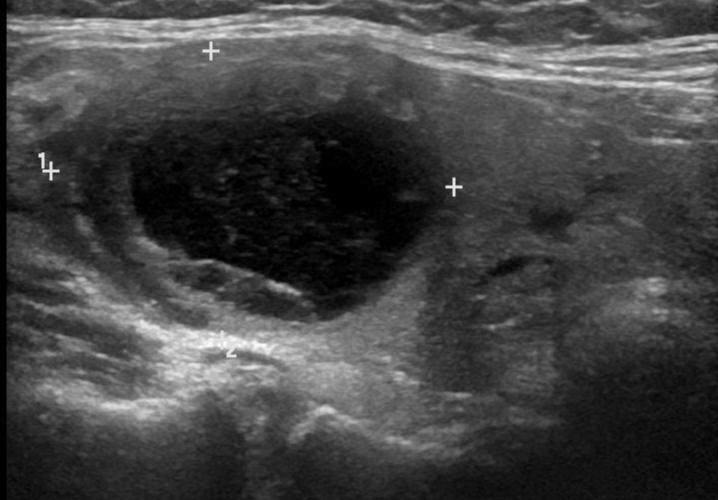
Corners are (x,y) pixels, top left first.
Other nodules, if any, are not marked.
Still image from a thyroid ultrasound examination.
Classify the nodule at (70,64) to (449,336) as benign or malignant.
Benign.